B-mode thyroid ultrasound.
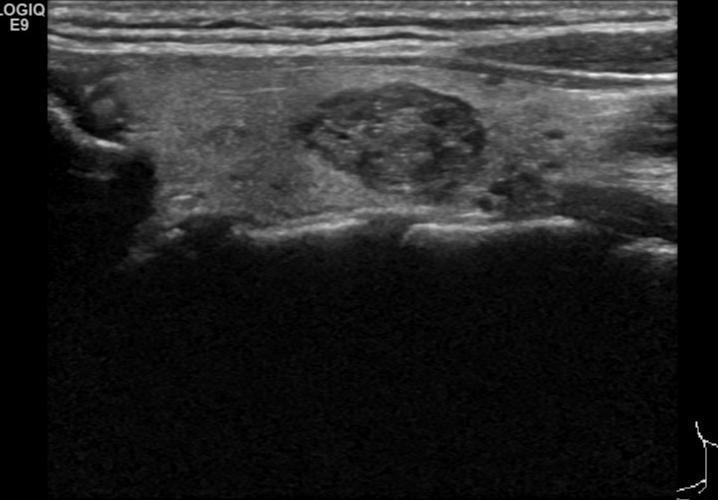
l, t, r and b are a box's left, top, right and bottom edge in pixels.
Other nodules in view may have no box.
Pathology: benign
Location: (l=290, t=75, r=503, b=210)